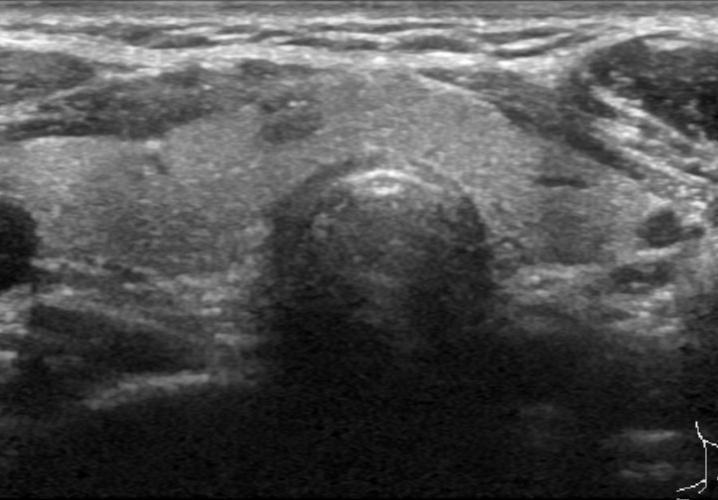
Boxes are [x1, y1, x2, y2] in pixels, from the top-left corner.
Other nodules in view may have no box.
This is a B-mode ultrasound image of the thyroid gland.
{"nodules": [{"box": [250, 89, 339, 147]}], "biopsy": "malignant"}